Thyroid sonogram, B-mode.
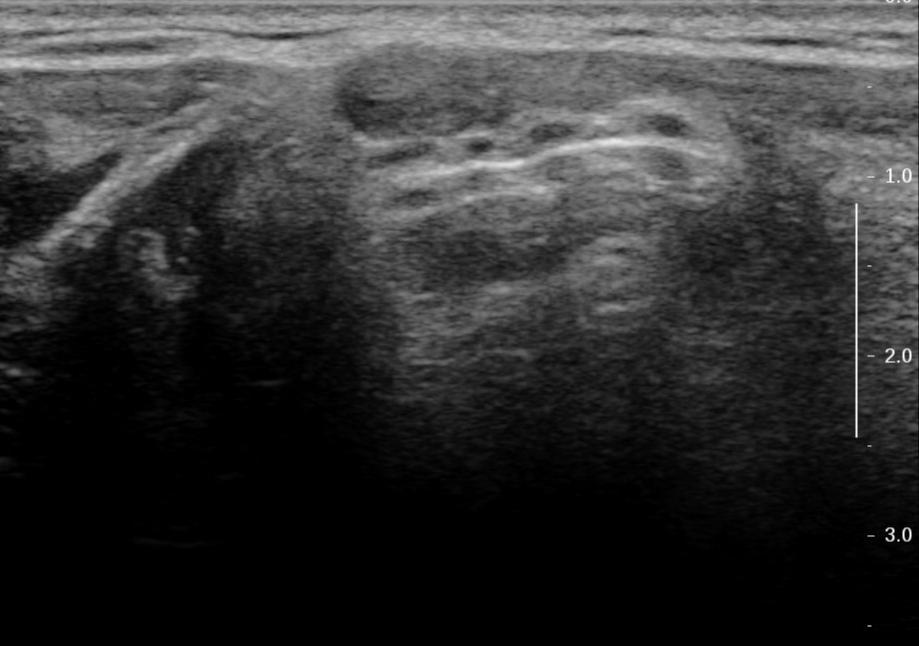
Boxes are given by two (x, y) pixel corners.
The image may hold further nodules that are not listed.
A thyroid nodule occupies (330, 29)-(528, 161). It was benign on biopsy.